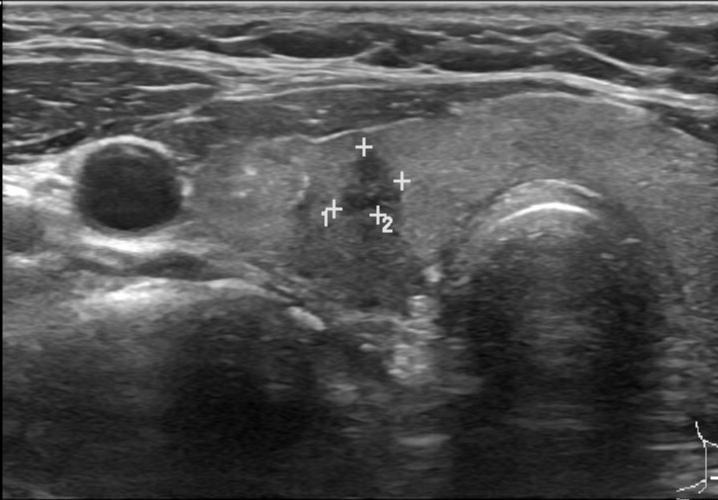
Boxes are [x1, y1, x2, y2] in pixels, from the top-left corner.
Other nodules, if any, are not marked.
B-mode thyroid ultrasound.
{"nodules": [{"box": [338, 147, 401, 214]}], "biopsy": "malignant"}